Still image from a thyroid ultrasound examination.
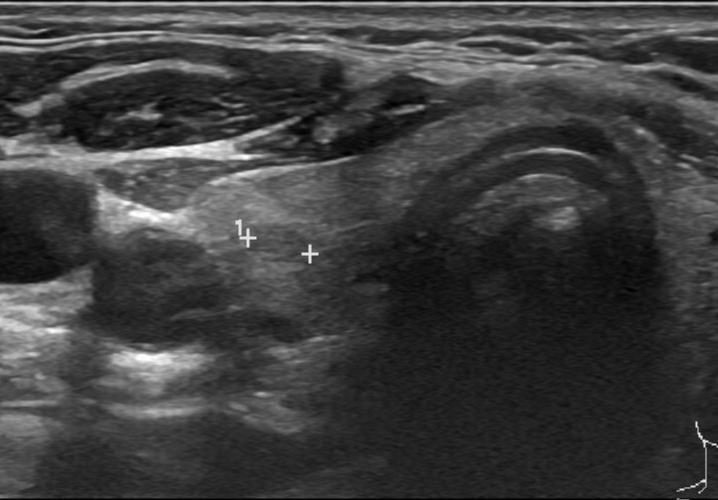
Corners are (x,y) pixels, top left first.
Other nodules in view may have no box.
A thyroid nodule is seen at (250,220) to (303,265). The biopsy-confirmed diagnosis is benign.